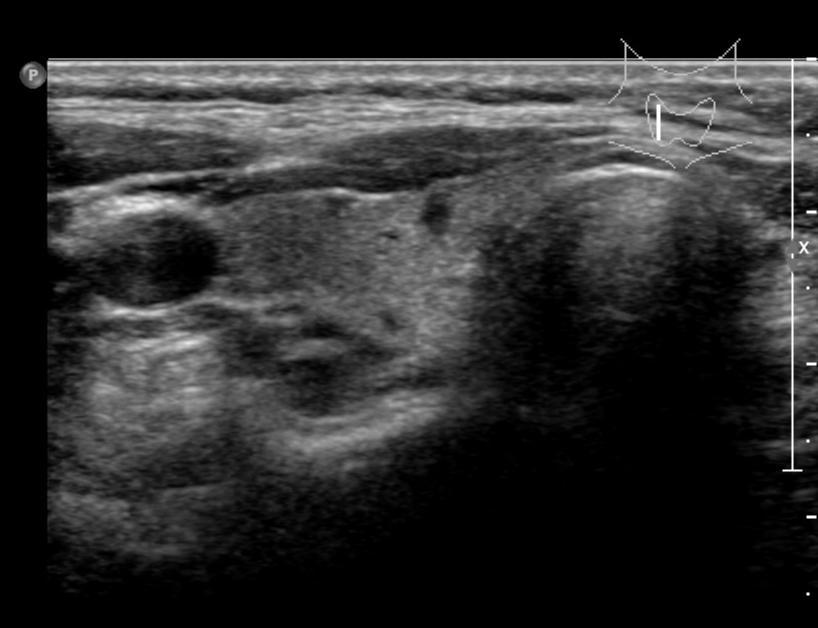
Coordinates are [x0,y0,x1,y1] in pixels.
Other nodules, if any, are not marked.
Thyroid sonogram, B-mode.
The nodule is at [411,184,456,252]. It spans less than a tenth of the image width. Biopsy confirmed a malignant nodule.